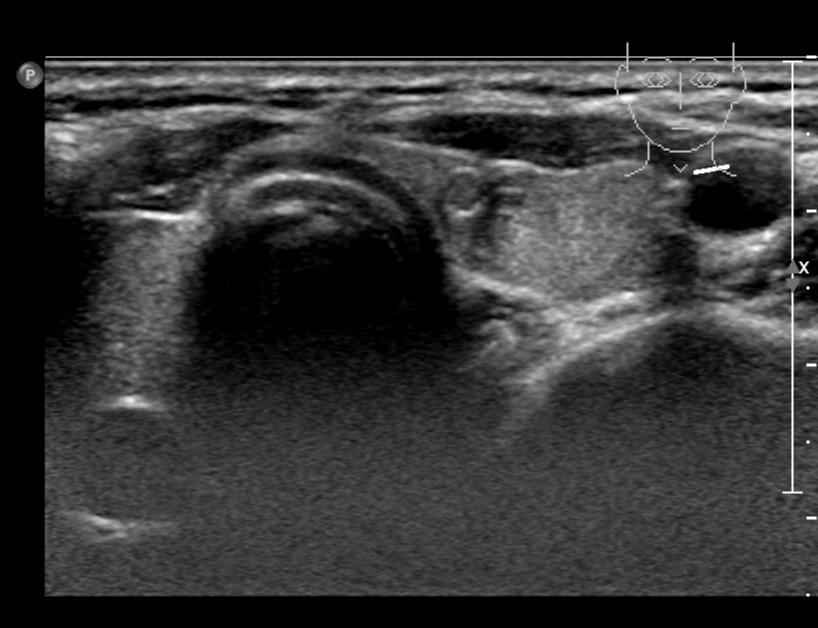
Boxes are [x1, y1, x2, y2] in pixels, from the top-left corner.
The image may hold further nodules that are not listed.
B-mode thyroid ultrasound.
{"nodules": [{"box": [428, 161, 499, 231]}], "biopsy": "benign"}